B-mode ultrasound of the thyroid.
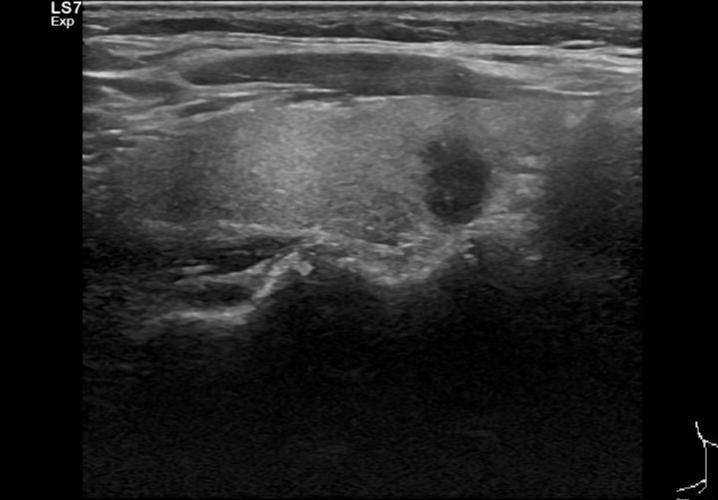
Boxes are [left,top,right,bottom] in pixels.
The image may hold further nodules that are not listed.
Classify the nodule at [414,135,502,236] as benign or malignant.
Malignant.